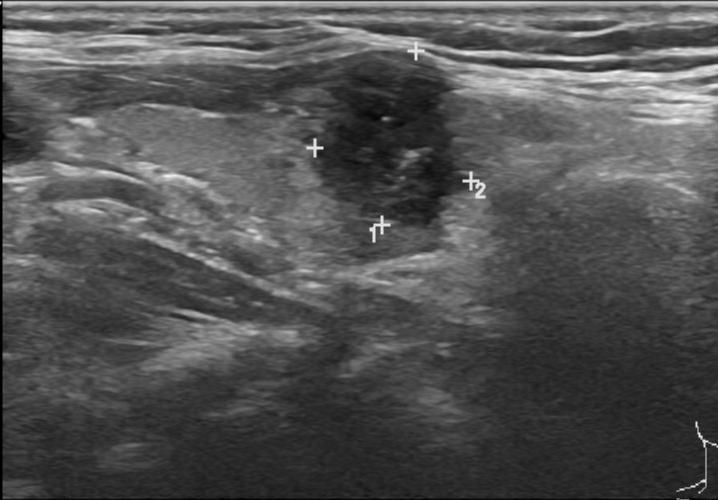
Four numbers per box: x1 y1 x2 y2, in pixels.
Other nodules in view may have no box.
B-mode thyroid ultrasound.
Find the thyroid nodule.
At (311 44 469 230).
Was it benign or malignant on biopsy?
Malignant.